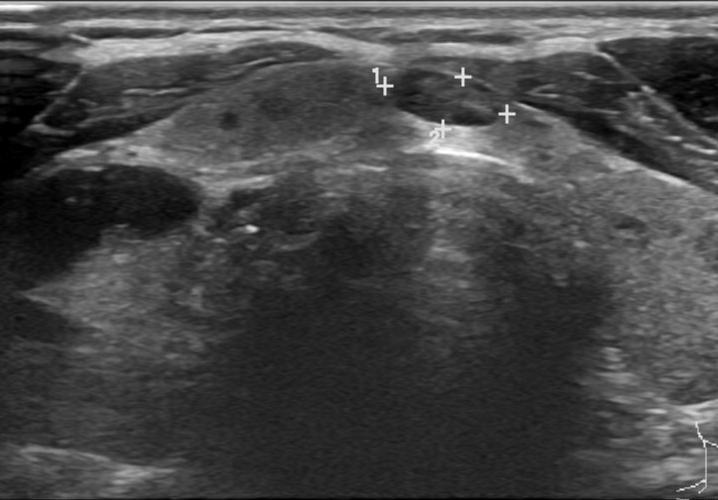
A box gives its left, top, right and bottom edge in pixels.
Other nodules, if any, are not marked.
Still image from a thyroid ultrasound examination.
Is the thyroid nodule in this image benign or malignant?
Benign on biopsy.
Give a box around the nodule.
At [389, 59, 506, 130].